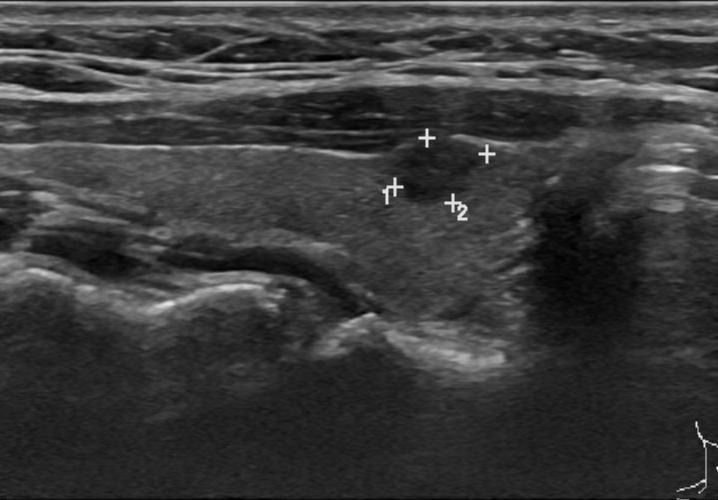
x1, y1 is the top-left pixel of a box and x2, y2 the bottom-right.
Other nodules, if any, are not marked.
B-mode ultrasound of the thyroid.
Nodule: (x1=394 y1=139 x2=484 y2=208)
Biopsy result: benign